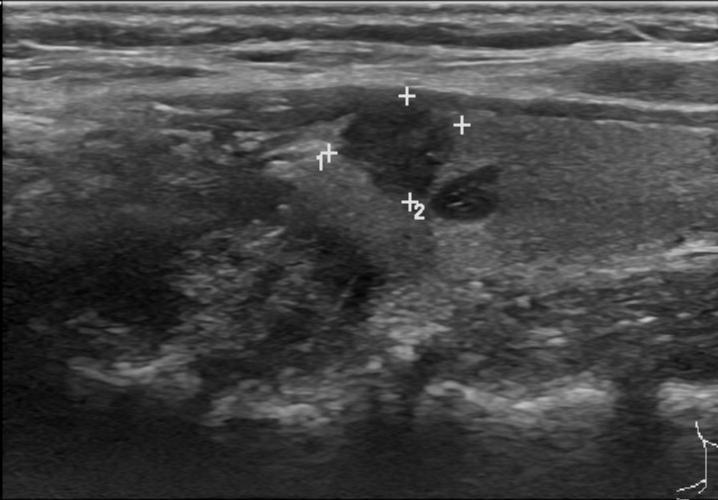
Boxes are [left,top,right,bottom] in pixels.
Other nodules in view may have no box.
Grey-scale thyroid ultrasound image.
A thyroid nodule occupies [331,101,457,204]. Biopsy result: malignant.